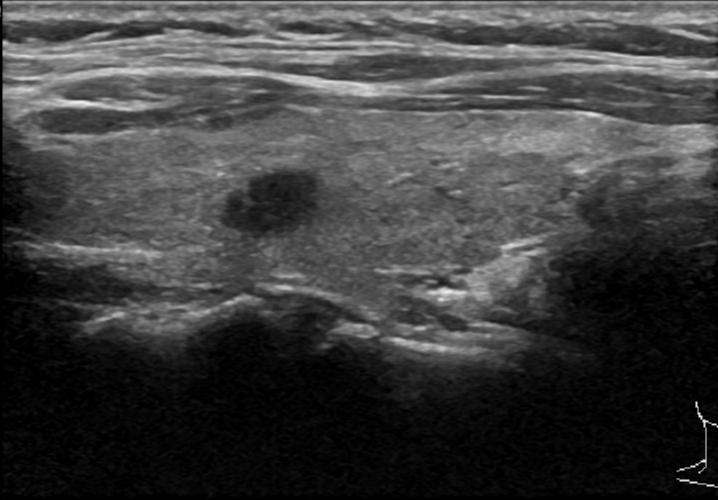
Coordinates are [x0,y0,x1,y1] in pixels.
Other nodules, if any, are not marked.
This is a B-mode ultrasound image of the thyroid gland.
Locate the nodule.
At [213,157,329,245].
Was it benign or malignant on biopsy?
Biopsy showed a malignant nodule.